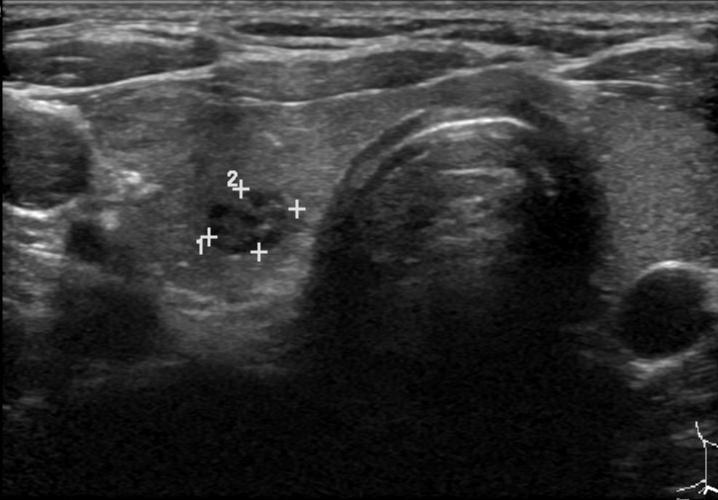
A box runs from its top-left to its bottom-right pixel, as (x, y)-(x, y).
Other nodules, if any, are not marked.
Neck ultrasound showing the thyroid, grey scale.
Findings: Thyroid nodule at (201, 188)-(296, 258).
Pathology: Malignant nodule.